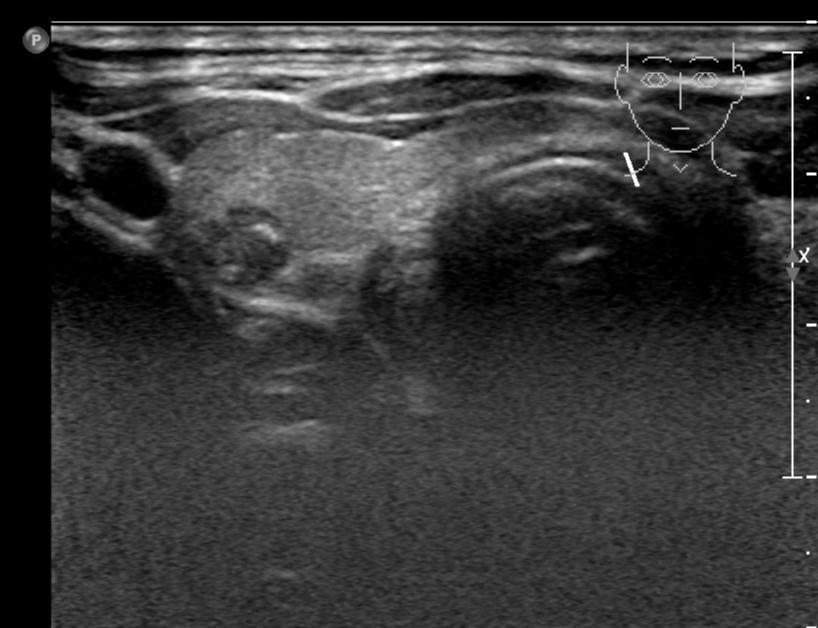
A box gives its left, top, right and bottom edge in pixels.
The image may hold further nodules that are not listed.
Ultrasound of the thyroid gland, two-dimensional grey-scale view.
There is a thyroid nodule at [195, 196, 304, 288]. It spans about an eighth of the image width. Biopsy result: malignant.